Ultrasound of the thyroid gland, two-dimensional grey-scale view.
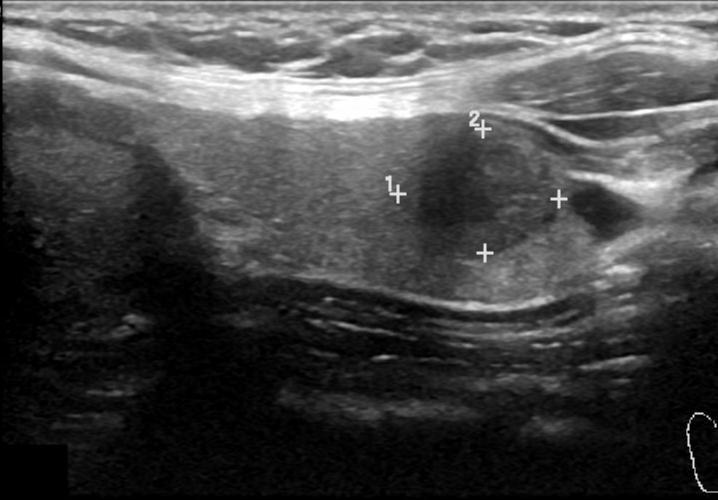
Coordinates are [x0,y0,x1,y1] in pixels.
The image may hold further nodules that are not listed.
The nodule is at [398,136,558,246]. Biopsy confirmed a malignant nodule.